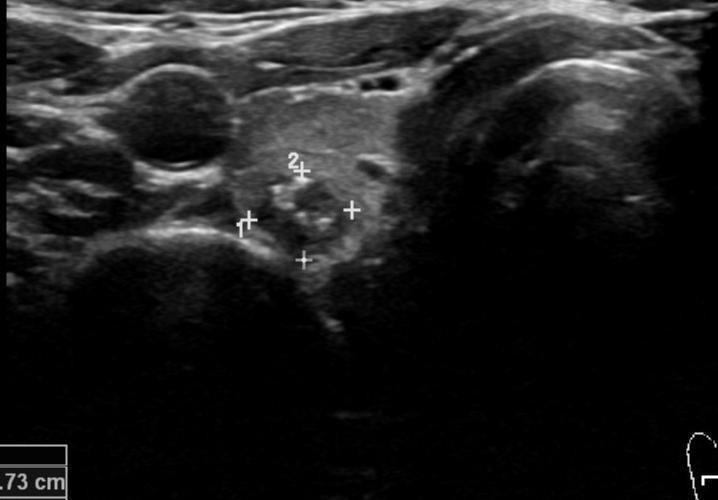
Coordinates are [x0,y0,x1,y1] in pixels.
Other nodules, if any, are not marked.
Still image from a thyroid ultrasound examination.
{"nodules": [{"box": [257,170,345,250]}], "biopsy": "malignant"}